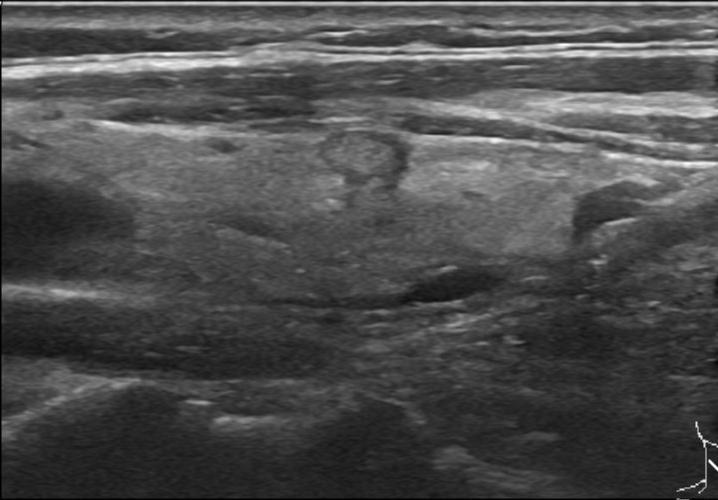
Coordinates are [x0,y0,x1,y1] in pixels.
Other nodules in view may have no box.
Neck ultrasound showing the thyroid, grey scale.
{"nodules": [{"box": [307,127,420,198]}], "biopsy": "malignant"}